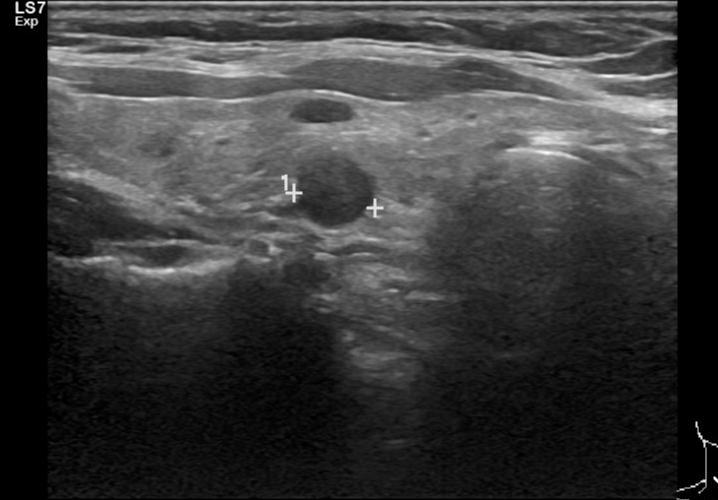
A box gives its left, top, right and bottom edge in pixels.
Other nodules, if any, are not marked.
This is a B-mode ultrasound image of the thyroid gland.
A thyroid nodule occupies [292, 146, 372, 232]. The biopsy-confirmed diagnosis is malignant.